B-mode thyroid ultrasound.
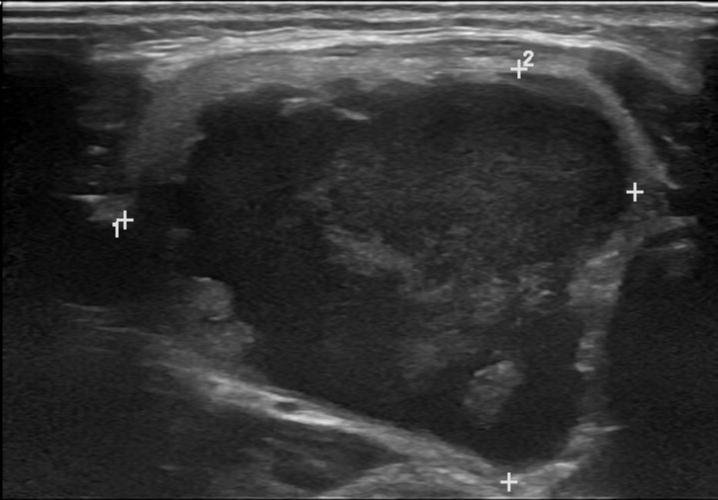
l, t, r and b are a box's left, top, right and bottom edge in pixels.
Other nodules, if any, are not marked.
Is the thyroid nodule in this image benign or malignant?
Biopsy showed a benign nodule.
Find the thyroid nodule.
(l=157, t=67, r=635, b=478)